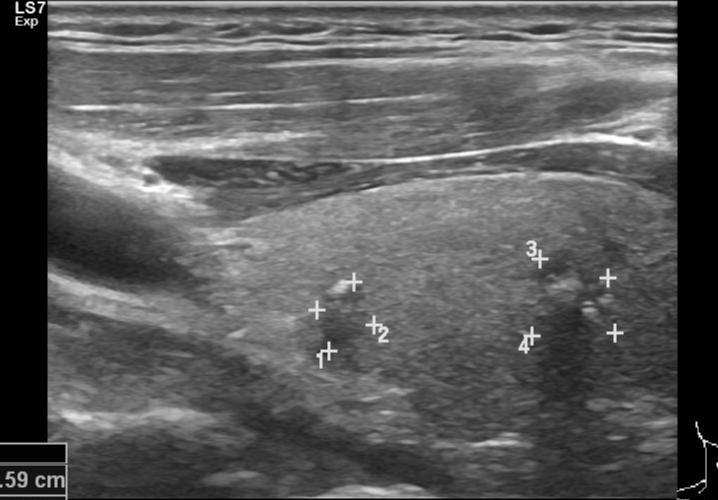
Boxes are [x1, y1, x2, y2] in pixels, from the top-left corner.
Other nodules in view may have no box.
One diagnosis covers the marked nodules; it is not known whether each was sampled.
B-mode ultrasound of the thyroid.
nodule box 1: [312, 278, 377, 351]
nodule box 2: [525, 254, 598, 352]
diagnosis: malignant (for the image as a whole)